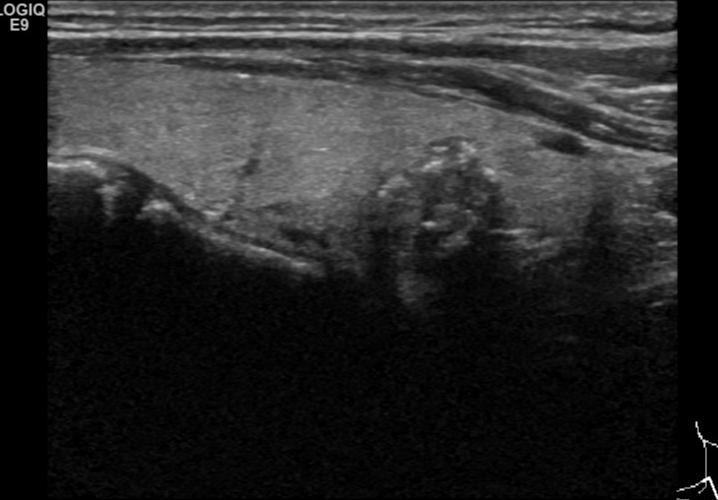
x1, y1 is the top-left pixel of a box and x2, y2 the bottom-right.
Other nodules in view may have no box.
Still image from a thyroid ultrasound examination.
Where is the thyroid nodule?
At (x1=372 y1=121 x2=523 y2=254).
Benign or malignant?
It was malignant on biopsy.